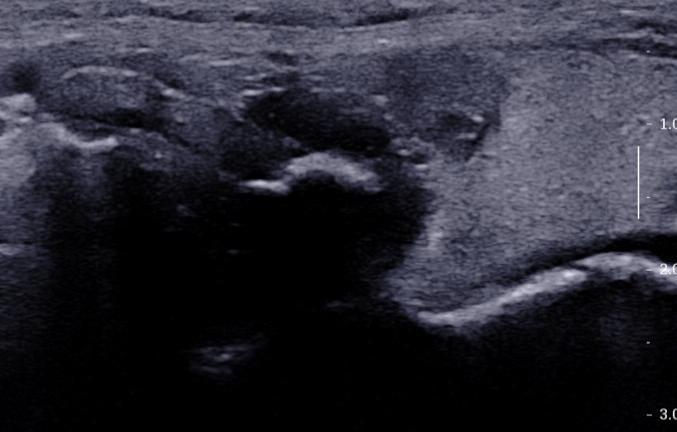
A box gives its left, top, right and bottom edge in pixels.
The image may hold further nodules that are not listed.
Neck ultrasound showing the thyroid, grey scale.
{"nodules": [{"box": [385, 49, 516, 170]}], "biopsy": "malignant"}